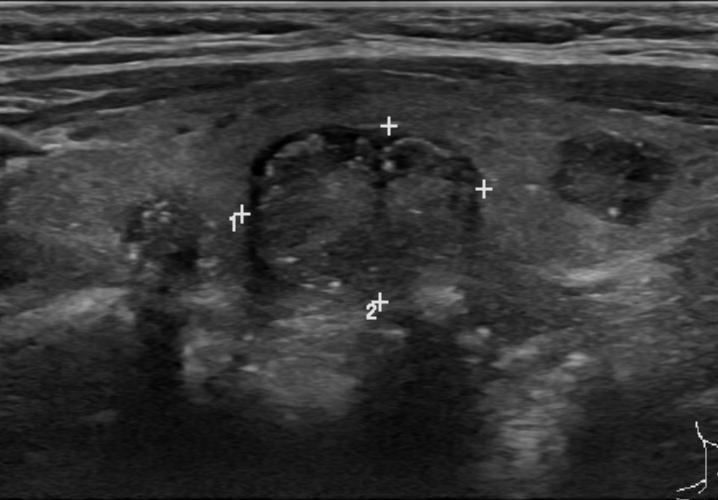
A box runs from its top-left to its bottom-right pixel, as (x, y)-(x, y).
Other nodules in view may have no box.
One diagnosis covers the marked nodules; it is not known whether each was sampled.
Still image from a thyroid ultrasound examination.
There are three marked nodules: (108, 186)-(205, 276); (243, 126)-(478, 295); (541, 130)-(688, 234) (left to right). The diagnosis recorded for this image is malignant.